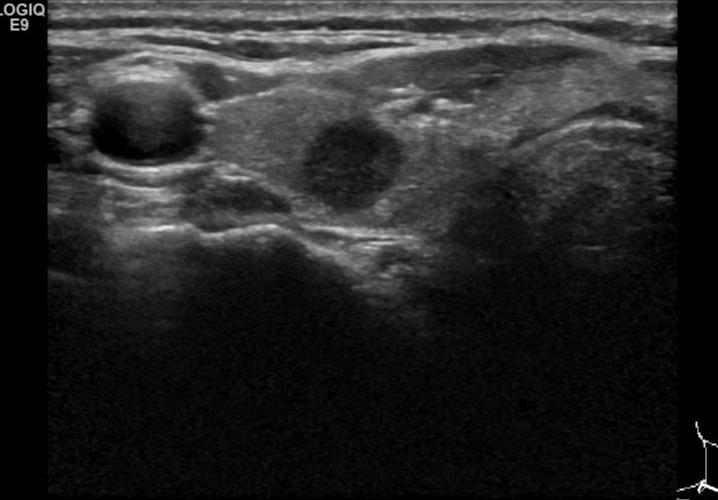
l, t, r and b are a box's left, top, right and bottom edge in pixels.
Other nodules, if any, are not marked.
B-mode ultrasound of the thyroid.
A nodule lies at (l=297, t=110, r=406, b=226). Its width is about a sixth of the image's. It was malignant on biopsy.